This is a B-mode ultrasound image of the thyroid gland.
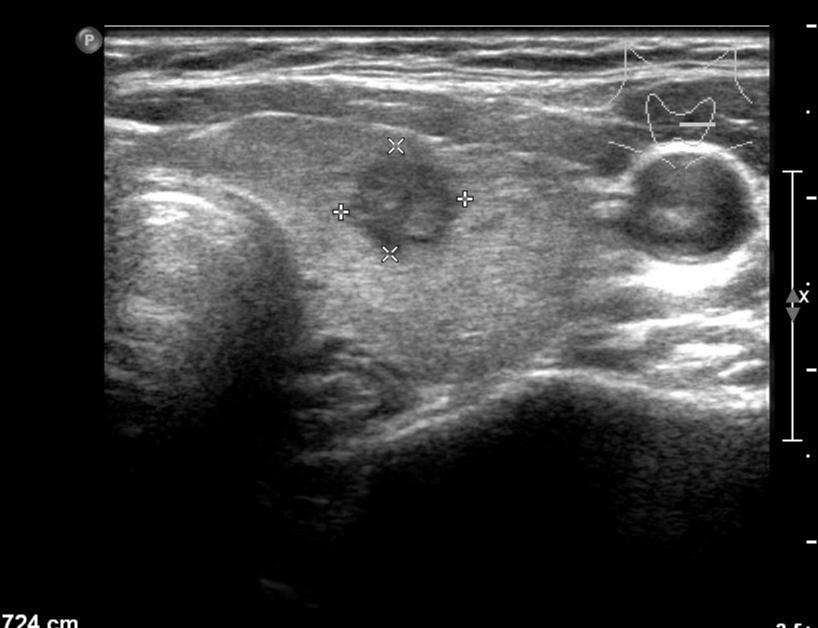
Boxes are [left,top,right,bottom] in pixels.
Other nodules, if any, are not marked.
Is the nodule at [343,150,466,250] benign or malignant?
Biopsy showed a malignant nodule.